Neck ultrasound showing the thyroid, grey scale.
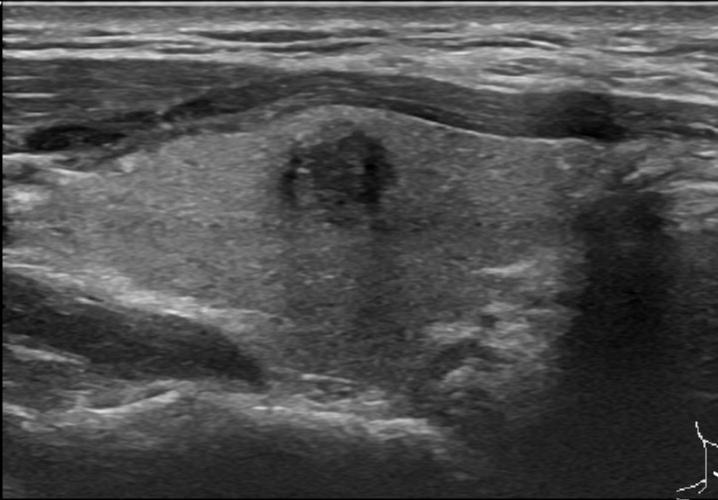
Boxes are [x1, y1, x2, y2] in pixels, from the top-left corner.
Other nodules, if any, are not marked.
{"nodules": [{"box": [271, 118, 406, 219]}], "biopsy": "malignant"}